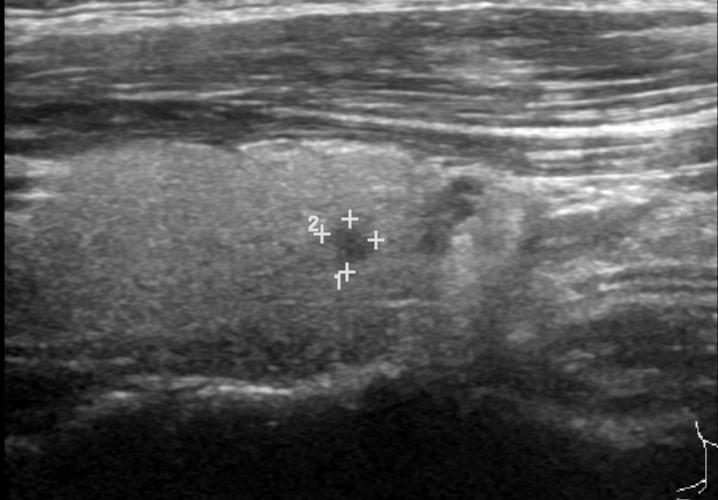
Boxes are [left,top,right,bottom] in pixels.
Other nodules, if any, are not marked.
Ultrasound of the thyroid gland, two-dimensional grey-scale view.
Benign nodule (biopsy-confirmed): [329,223,372,270].